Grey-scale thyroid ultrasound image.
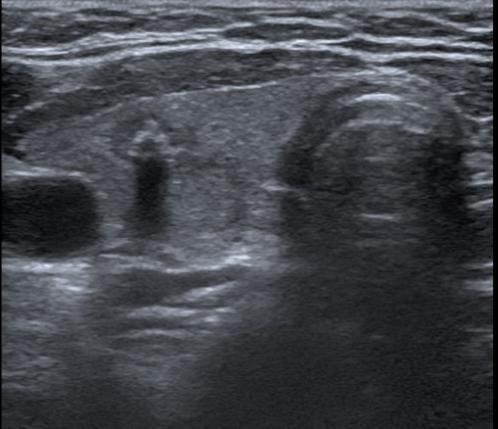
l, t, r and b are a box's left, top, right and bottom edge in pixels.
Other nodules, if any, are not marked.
A thyroid nodule is seen at (l=111, t=114, r=194, b=162). It spans about a sixth of the image width. It was benign on biopsy.